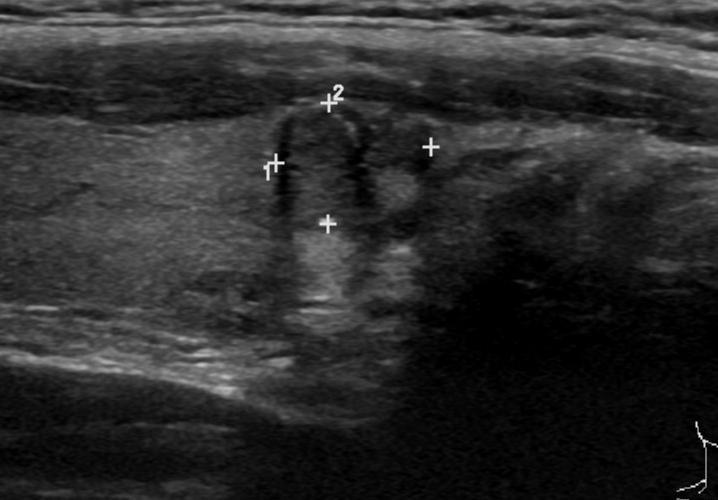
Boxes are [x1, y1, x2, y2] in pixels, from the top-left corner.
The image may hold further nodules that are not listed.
B-mode thyroid ultrasound.
nodule box: [264, 99, 457, 258]
biopsy: malignant